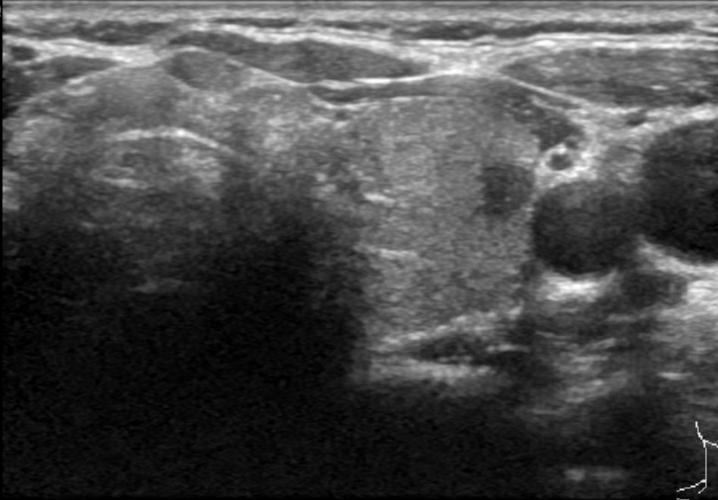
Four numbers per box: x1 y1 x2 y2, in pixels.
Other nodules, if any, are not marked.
Neck ultrasound showing the thyroid, grey scale.
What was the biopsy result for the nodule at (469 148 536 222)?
Malignant on biopsy.